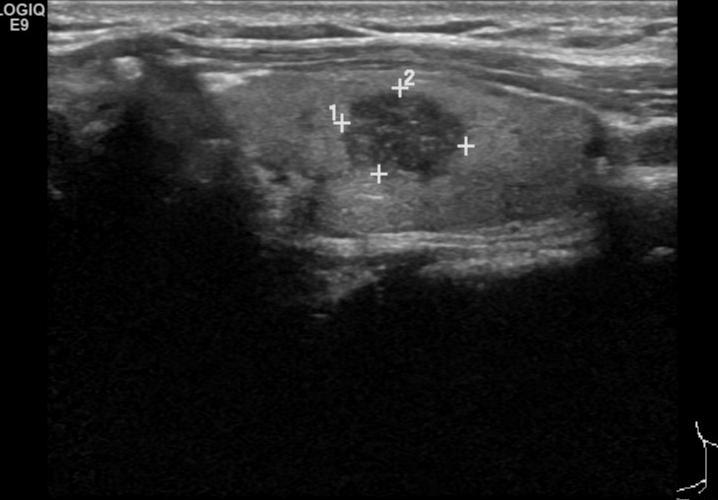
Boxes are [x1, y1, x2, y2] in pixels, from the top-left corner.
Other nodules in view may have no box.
This is a B-mode ultrasound image of the thyroid gland.
Malignant nodule (biopsy-confirmed): [340, 87, 464, 184].